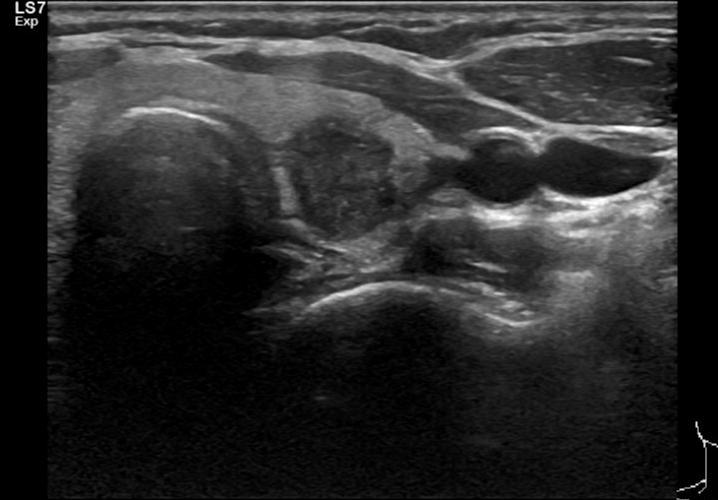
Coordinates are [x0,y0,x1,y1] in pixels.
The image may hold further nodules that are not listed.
Neck ultrasound showing the thyroid, grey scale.
Finding: Thyroid nodule at [281,107,412,247].
Outcome: Malignant.